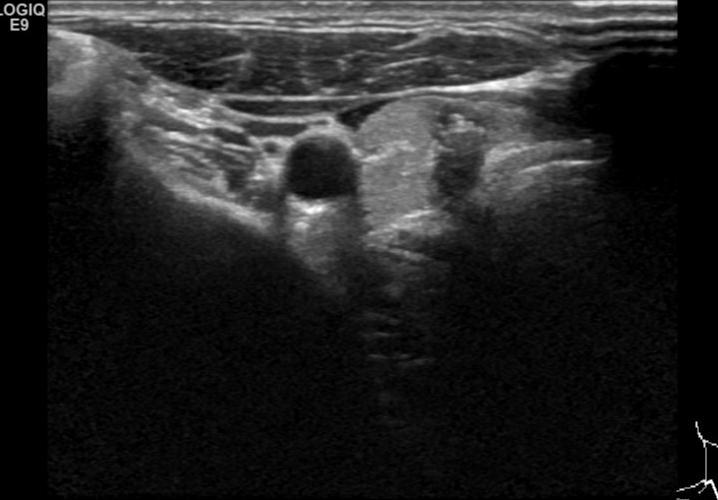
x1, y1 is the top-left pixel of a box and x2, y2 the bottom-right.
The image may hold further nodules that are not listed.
B-mode thyroid ultrasound.
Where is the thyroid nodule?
(x1=414 y1=97 x2=497 y2=203)
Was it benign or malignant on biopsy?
Malignant on biopsy.